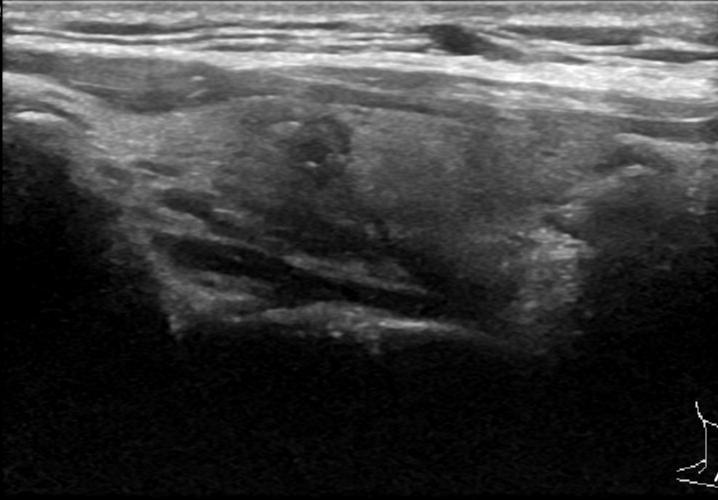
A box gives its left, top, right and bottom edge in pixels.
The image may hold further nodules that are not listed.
B-mode ultrasound of the thyroid.
{"nodules": [{"box": [264, 113, 350, 175]}], "biopsy": "benign"}